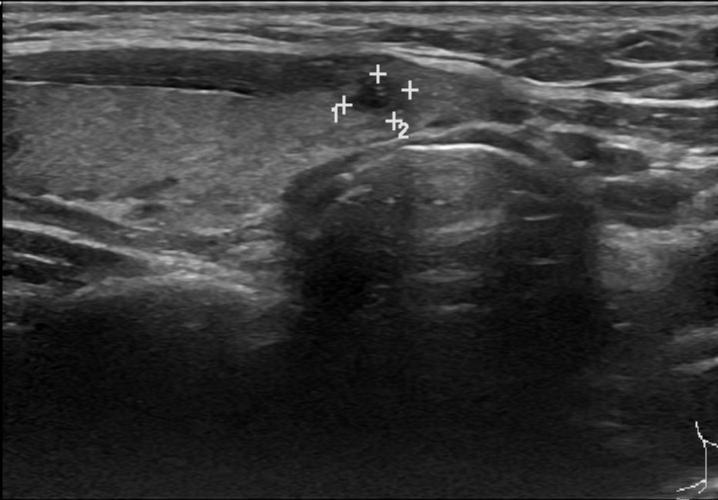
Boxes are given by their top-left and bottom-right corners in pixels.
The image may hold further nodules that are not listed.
Ultrasound of the thyroid gland, two-dimensional grey-scale view.
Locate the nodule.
At (350,74) to (405,113).
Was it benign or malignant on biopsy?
It was malignant on biopsy.